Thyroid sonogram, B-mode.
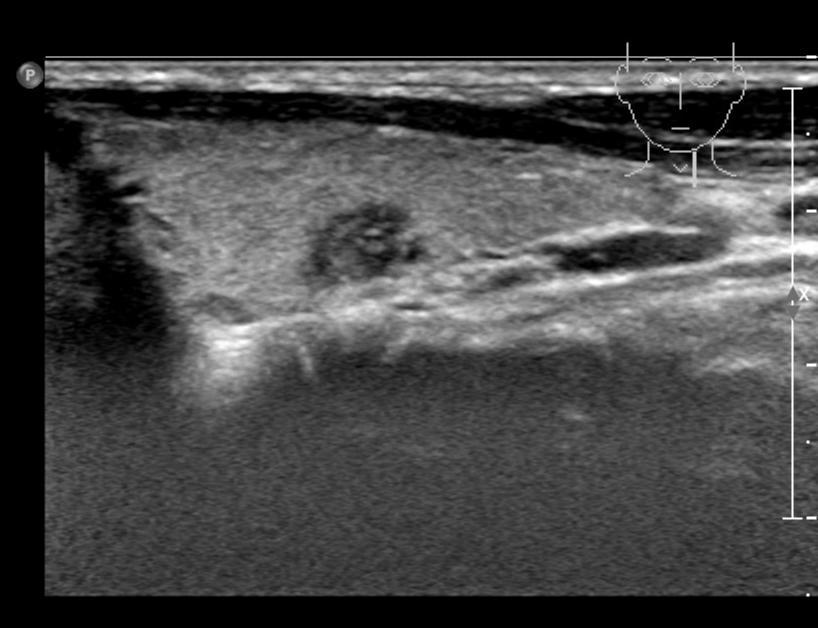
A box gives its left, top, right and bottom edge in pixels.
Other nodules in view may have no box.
At [297, 187, 412, 291] there is a thyroid nodule that proved malignant on biopsy.